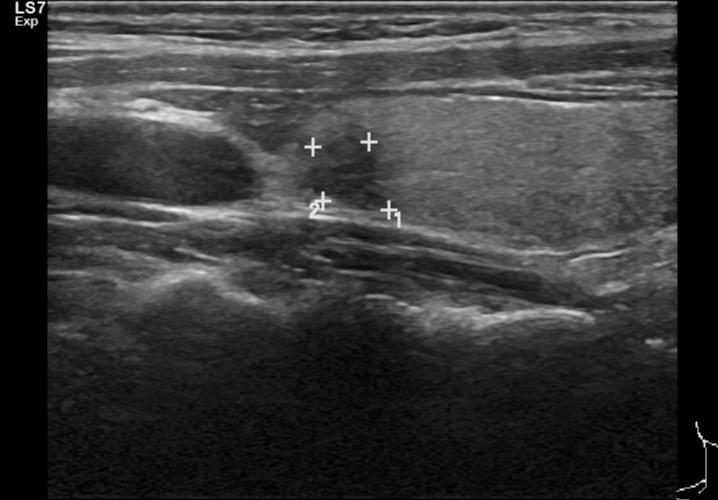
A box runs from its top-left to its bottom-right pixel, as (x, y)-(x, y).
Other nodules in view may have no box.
Grey-scale thyroid ultrasound image.
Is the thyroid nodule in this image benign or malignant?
Malignant.
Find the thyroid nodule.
At (309, 131)-(396, 215).